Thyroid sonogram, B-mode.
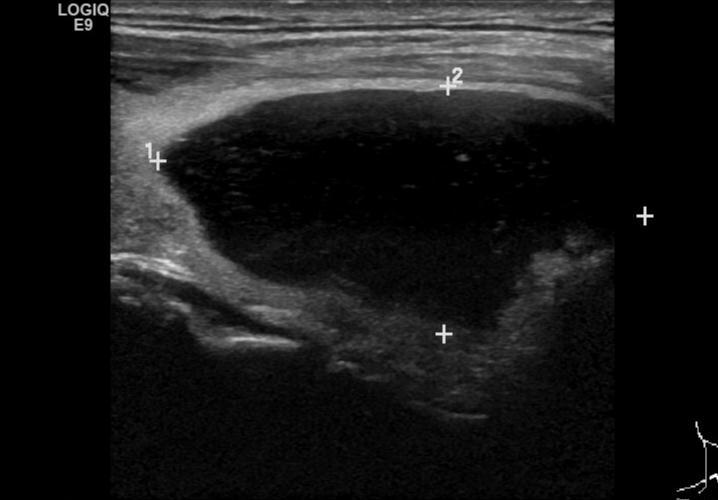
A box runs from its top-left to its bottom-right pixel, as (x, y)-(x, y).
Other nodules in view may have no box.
Nodule: (152, 91)-(609, 331)
Biopsy result: benign